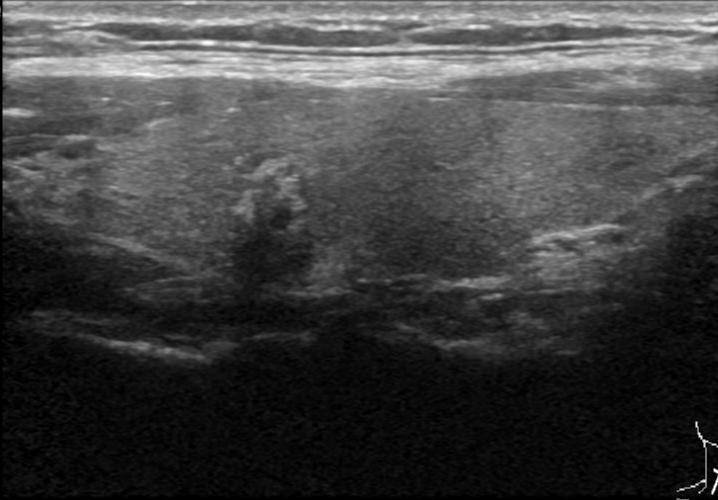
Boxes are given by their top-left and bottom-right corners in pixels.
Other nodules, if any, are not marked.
This is a B-mode ultrasound image of the thyroid gland.
Malignant nodule (biopsy-confirmed): (232,147) to (314,242). It spans about an eighth of the image width.